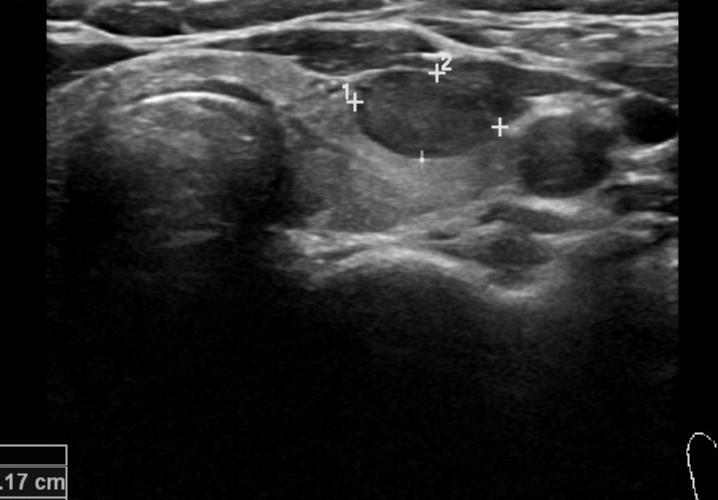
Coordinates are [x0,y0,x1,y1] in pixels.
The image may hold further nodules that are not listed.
B-mode thyroid ultrasound.
At [352,66,494,164] there is a thyroid nodule that proved benign on biopsy.